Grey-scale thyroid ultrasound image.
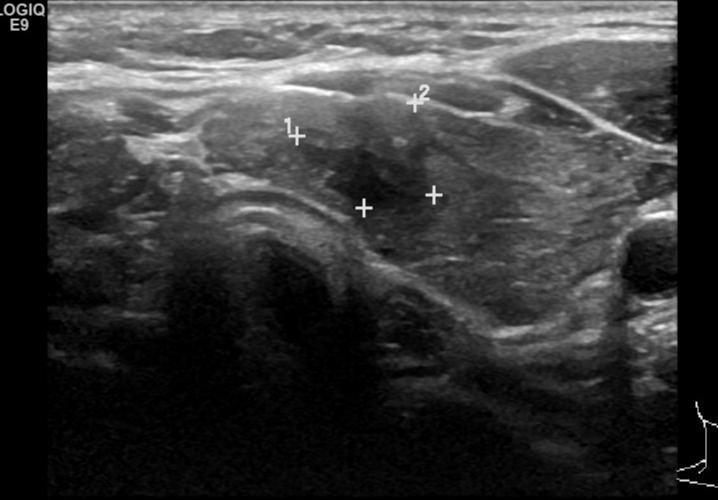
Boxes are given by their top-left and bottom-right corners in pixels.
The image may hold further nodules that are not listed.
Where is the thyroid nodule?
The nodule is at (303,102) to (428,210).
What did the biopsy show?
Malignant.